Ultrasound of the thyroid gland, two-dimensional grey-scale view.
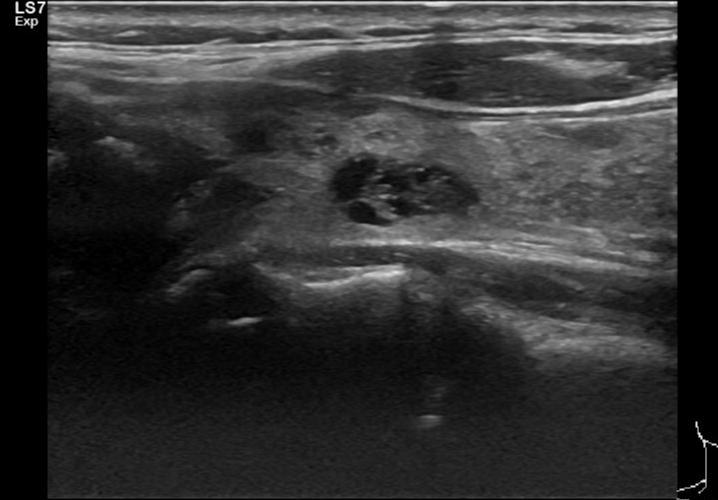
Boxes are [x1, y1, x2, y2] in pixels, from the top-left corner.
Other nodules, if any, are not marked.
There is a thyroid nodule at [323, 139, 484, 235]. It spans about a fifth of the image width. Biopsy showed it to be benign.